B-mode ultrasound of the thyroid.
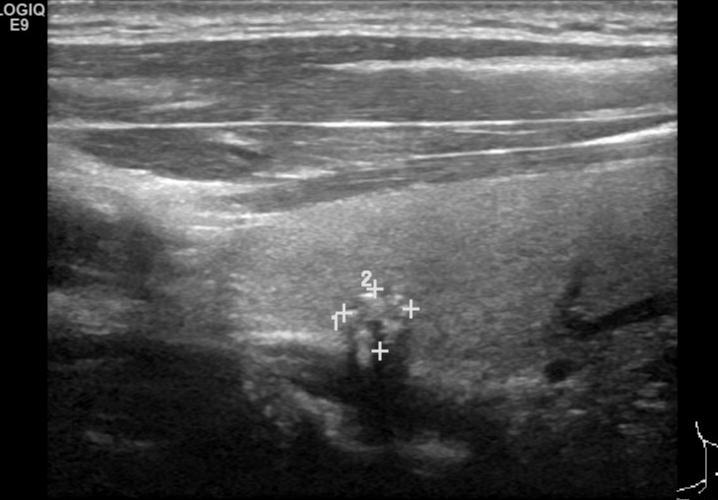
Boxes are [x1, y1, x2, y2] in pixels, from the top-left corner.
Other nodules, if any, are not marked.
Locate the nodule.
At [346, 292, 406, 341].
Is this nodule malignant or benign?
It was malignant on biopsy.